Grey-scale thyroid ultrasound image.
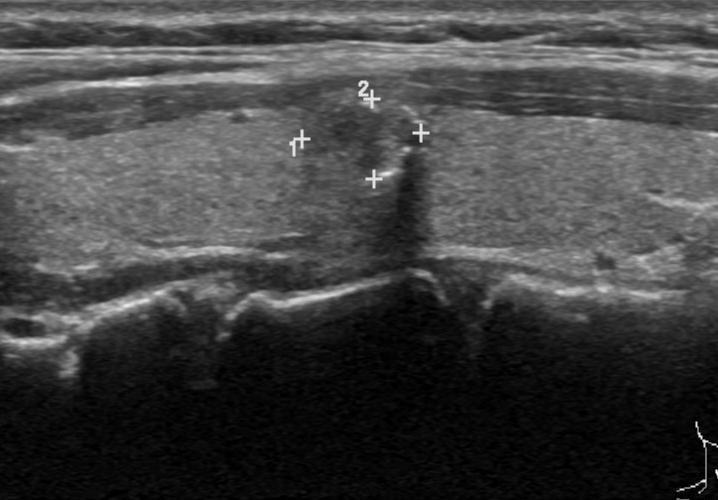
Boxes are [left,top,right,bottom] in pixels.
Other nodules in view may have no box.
{"nodules": [{"box": [308,98,425,180]}], "biopsy": "malignant"}